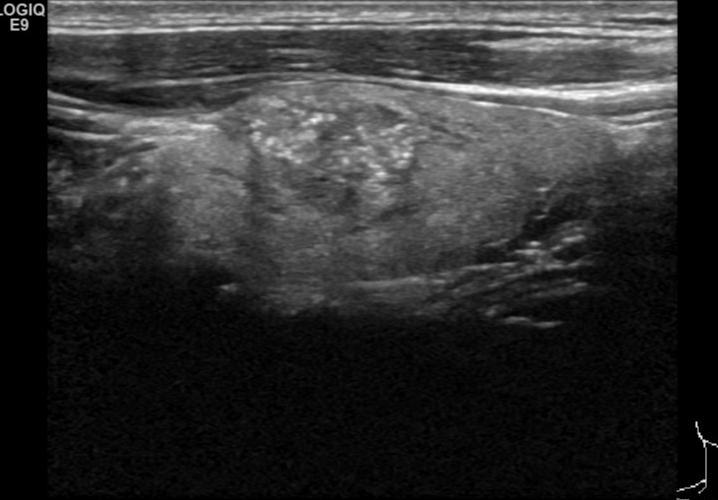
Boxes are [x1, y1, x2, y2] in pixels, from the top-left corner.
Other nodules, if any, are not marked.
Grey-scale thyroid ultrasound image.
A thyroid nodule is seen at [216, 72, 426, 202]. Biopsy confirmed a malignant nodule.